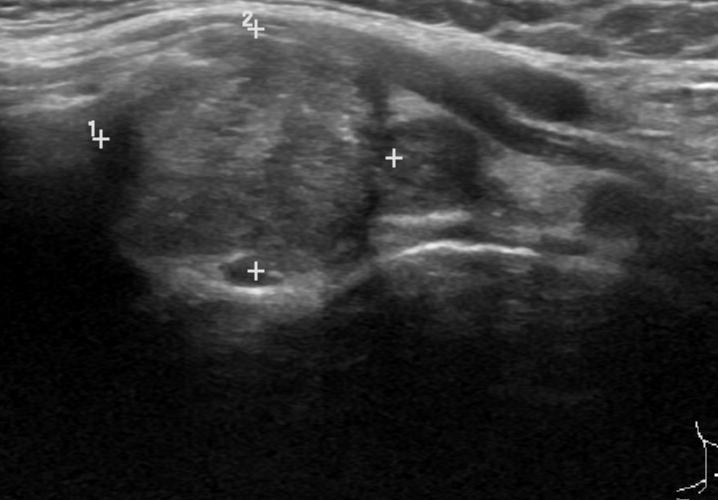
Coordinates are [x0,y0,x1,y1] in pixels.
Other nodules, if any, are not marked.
Neck ultrasound showing the thyroid, grey scale.
Biopsy-proven malignant nodule at [102,37,387,280].